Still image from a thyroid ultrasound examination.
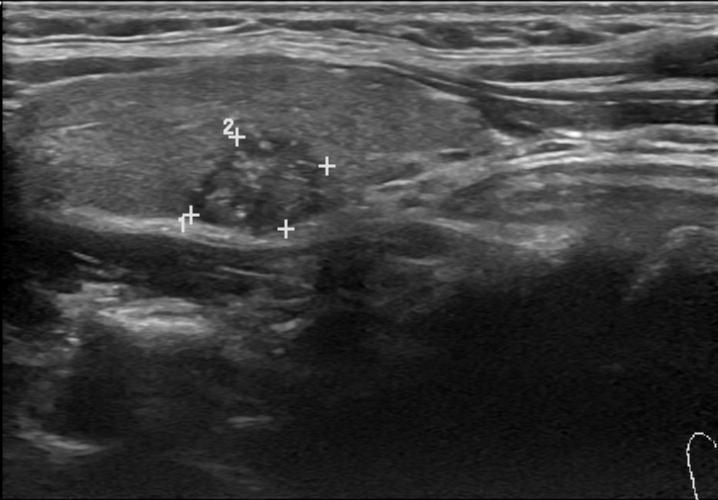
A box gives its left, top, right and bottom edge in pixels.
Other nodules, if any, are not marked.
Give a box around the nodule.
The nodule is at [195, 139, 325, 228].
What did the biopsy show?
Biopsy showed a malignant nodule.